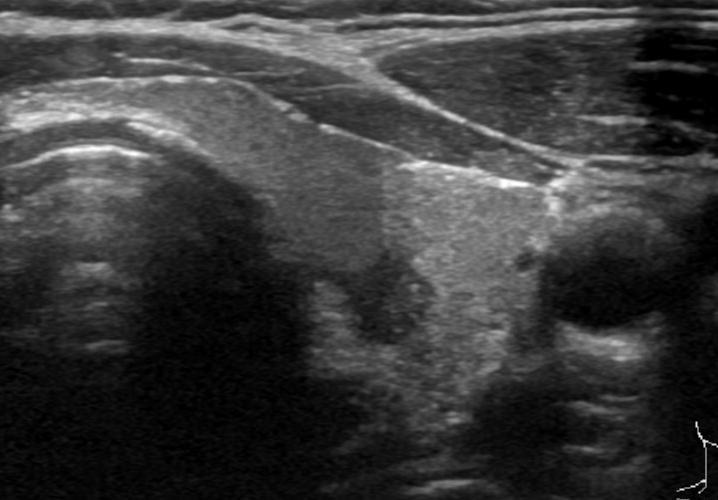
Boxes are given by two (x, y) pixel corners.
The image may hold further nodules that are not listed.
Still image from a thyroid ultrasound examination.
biopsy: malignant
nodule box: (336, 240)-(436, 343)